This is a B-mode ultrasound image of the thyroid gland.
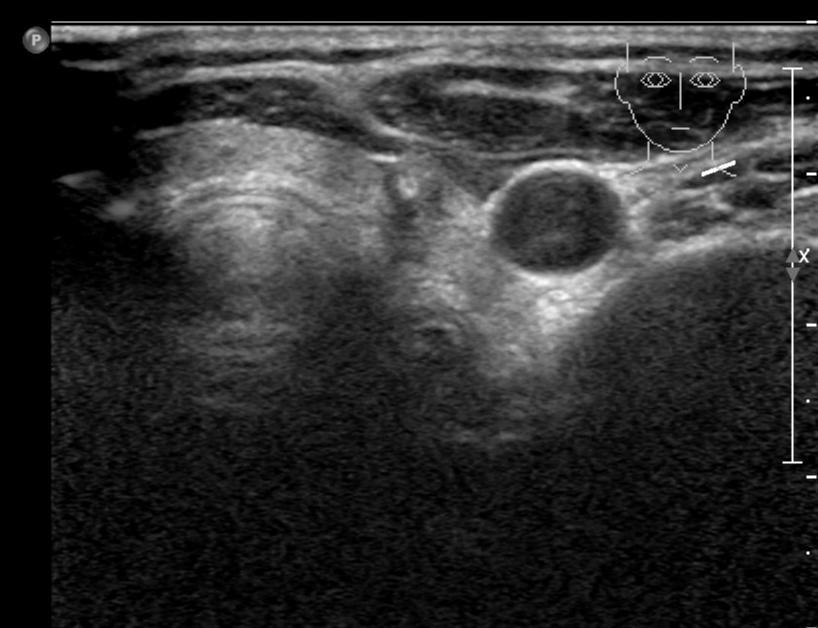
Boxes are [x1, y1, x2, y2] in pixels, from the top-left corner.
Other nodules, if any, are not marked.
At [374, 146, 449, 220] there is a thyroid nodule that proved malignant on biopsy.